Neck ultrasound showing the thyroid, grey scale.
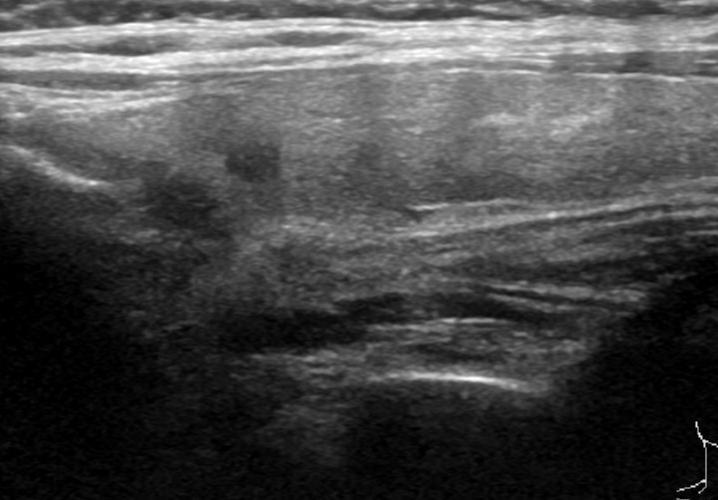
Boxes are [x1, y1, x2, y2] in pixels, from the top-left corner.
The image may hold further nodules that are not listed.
A thyroid nodule is seen at [213, 131, 293, 192]. Biopsy result: malignant.